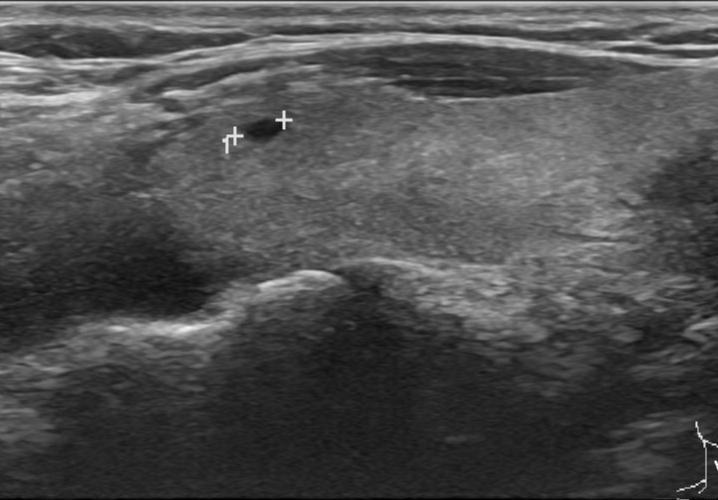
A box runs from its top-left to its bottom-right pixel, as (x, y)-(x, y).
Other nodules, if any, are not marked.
B-mode ultrasound of the thyroid.
The nodule is at (235, 113)-(288, 147). Its width is under a tenth of the image's. Benign on biopsy.